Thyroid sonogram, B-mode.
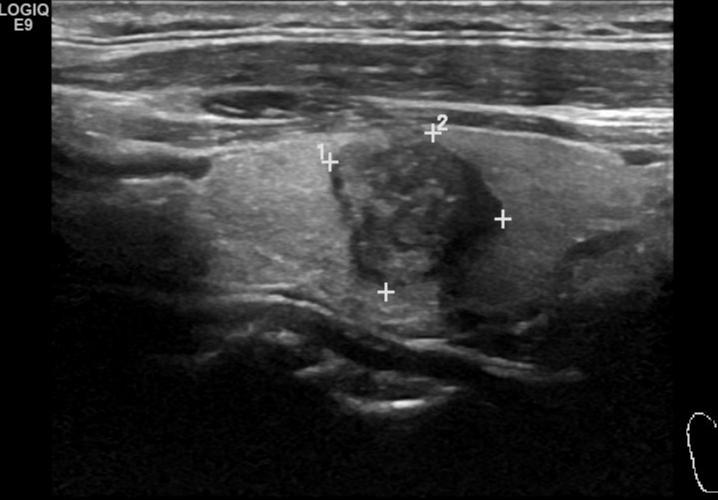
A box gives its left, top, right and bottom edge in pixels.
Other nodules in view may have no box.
{"nodules": [{"box": [326, 125, 505, 290]}], "biopsy": "malignant"}